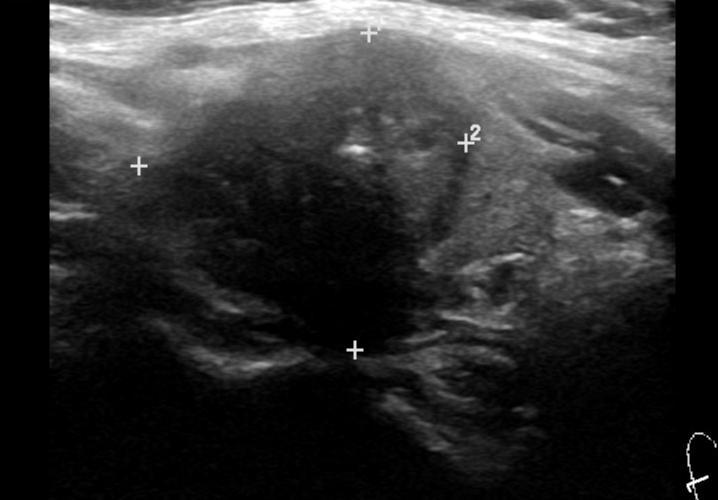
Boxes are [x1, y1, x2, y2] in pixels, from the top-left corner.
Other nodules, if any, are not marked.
This is a B-mode ultrasound image of the thyroid gland.
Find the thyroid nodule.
The nodule is at [138, 45, 464, 343].
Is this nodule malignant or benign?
It was malignant on biopsy.